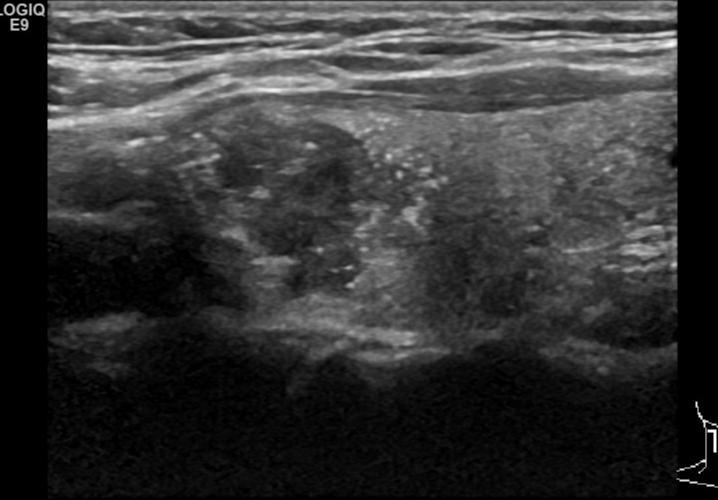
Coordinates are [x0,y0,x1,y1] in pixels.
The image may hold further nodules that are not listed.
Thyroid sonogram, B-mode.
FINDINGS
There is a thyroid nodule at [175,101,454,307].
BIOPSY
Malignant.